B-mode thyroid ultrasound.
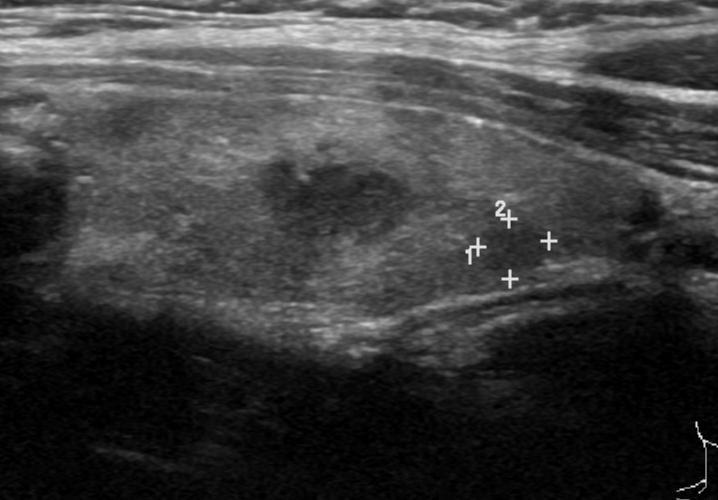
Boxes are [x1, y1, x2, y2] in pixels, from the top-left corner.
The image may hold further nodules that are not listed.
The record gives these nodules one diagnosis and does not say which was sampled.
Findings: There are two marked nodules: [251, 147, 412, 250]; [477, 219, 543, 272] (left to right).
Recorded diagnosis: Malignant, recorded for the image as a whole.